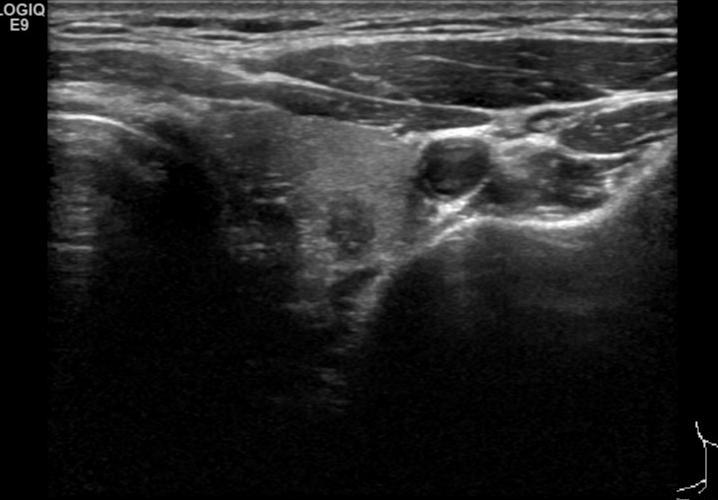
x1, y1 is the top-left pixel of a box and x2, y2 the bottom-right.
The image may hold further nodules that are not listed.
Thyroid sonogram, B-mode.
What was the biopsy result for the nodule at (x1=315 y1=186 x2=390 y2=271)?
Malignant.